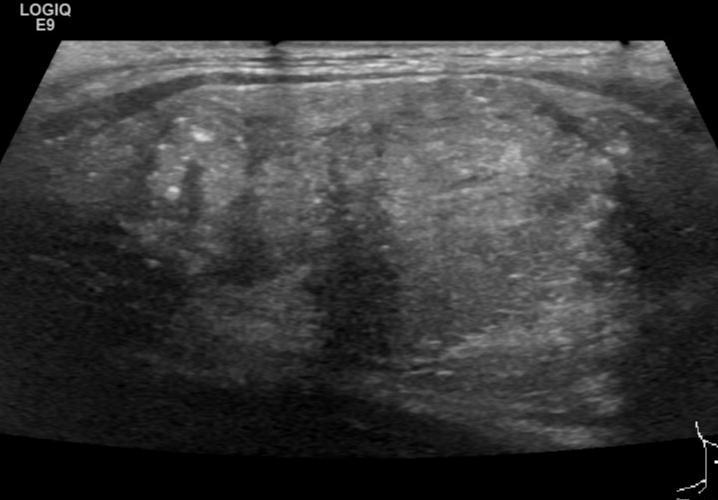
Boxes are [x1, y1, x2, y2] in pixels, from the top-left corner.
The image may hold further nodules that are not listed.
This is a B-mode ultrasound image of the thyroid gland.
Biopsy-proven malignant nodule at [111, 78, 645, 382].